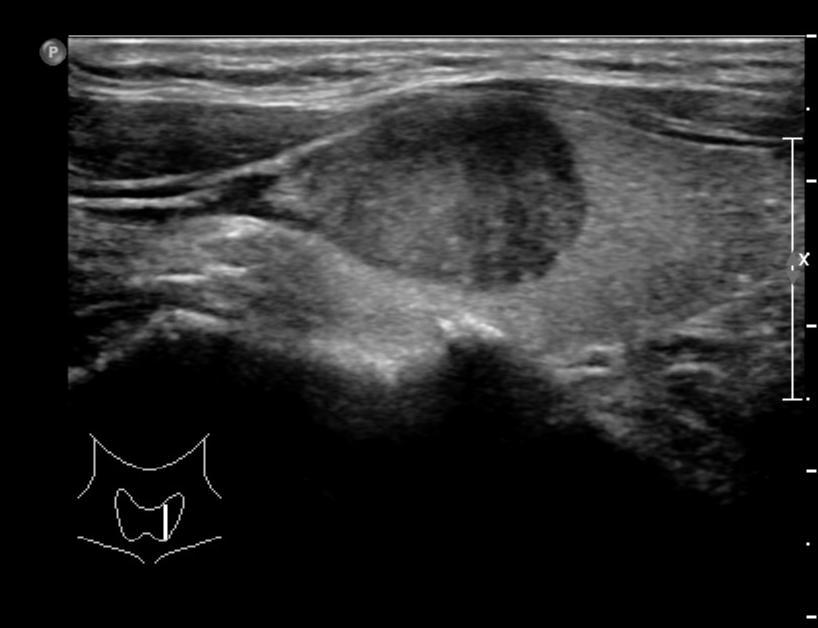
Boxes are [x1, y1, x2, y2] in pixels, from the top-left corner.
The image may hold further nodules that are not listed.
This is a B-mode ultrasound image of the thyroid gland.
Findings: Thyroid nodule at [279, 85, 605, 302]. Its width is about two fifths of the image's.
Pathology: Malignant.